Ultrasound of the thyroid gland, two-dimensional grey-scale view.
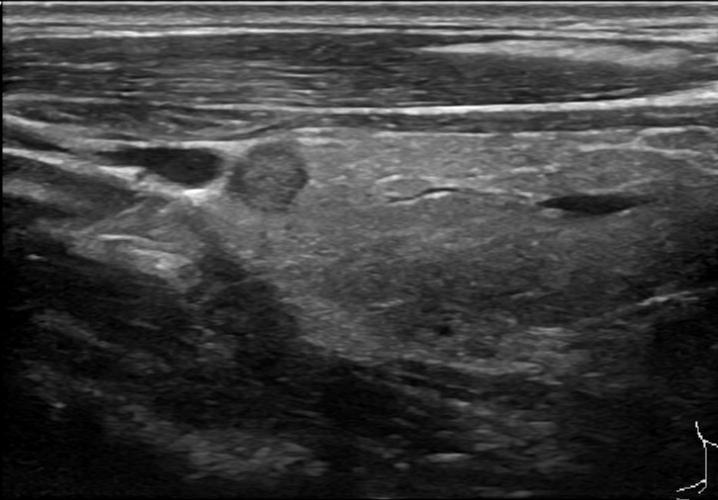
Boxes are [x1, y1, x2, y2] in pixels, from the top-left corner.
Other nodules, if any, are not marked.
FINDINGS
The nodule is at [229, 137, 320, 223].
BIOPSY
Malignant nodule.